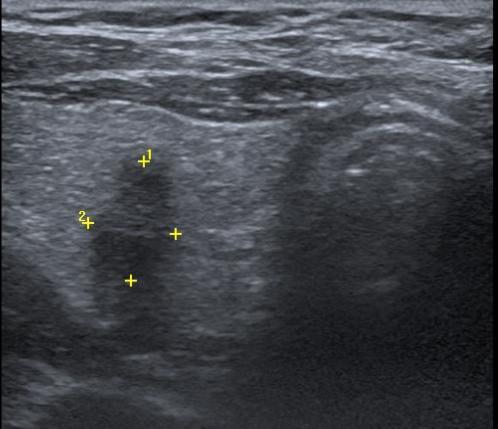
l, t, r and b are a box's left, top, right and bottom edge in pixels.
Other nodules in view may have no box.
Ultrasound of the thyroid gland, two-dimensional grey-scale view.
nodule box: (l=89, t=160, r=165, b=272)
biopsy: benign